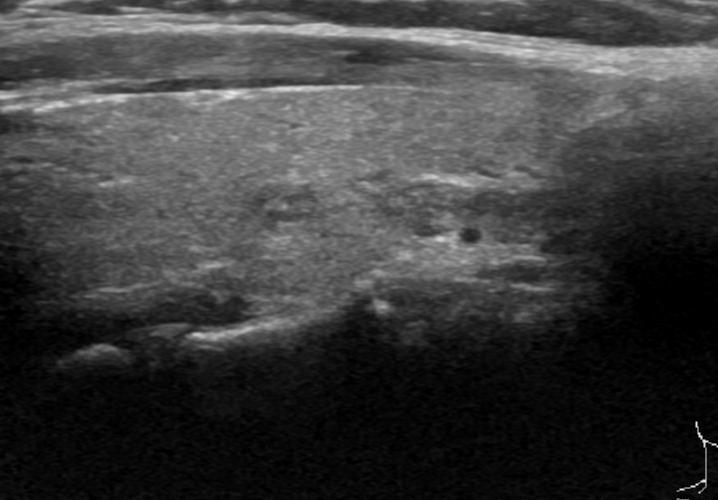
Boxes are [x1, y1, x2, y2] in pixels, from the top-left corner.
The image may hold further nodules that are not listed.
Thyroid sonogram, B-mode.
A thyroid nodule occupies [237, 168, 330, 231]. The biopsy-confirmed diagnosis is benign.